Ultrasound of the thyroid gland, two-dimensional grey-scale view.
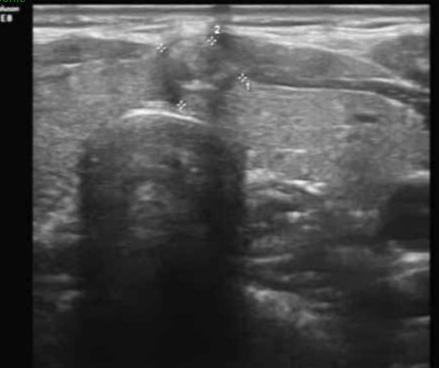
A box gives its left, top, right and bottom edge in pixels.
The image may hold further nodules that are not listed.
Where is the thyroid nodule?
[154, 34, 240, 110]
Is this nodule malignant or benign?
Malignant.